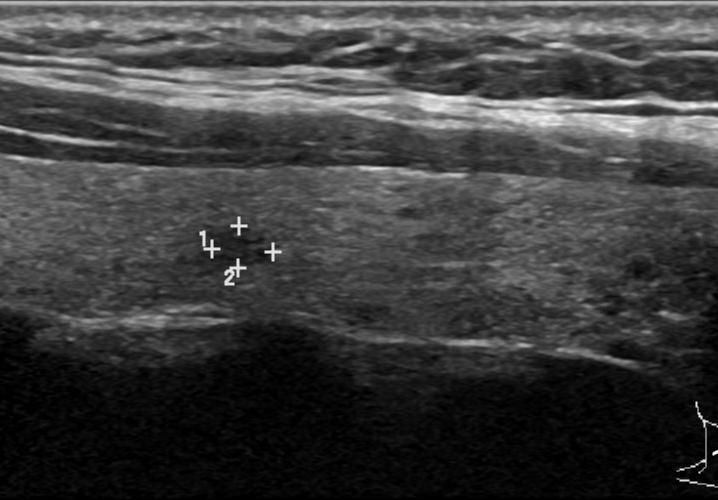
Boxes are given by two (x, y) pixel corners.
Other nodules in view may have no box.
Thyroid sonogram, B-mode.
nodule box: (211, 226)-(269, 269)
biopsy: benign